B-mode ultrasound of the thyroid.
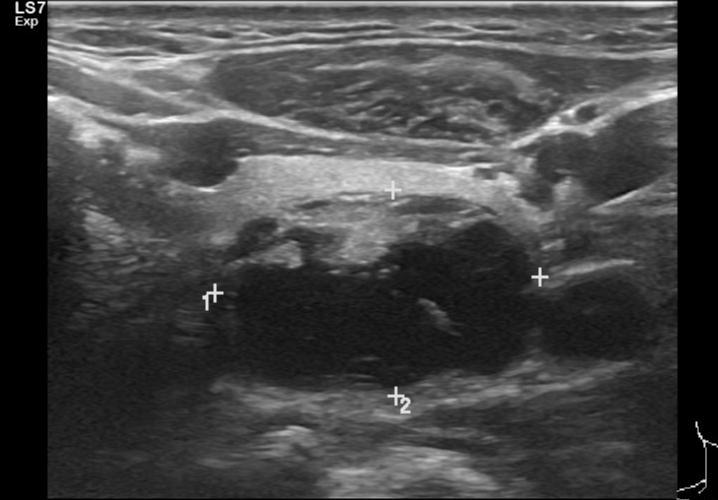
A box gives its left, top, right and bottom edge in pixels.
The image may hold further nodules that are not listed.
Biopsy-proven malignant nodule at [211, 188, 538, 396]. Its width is about half of the image's.